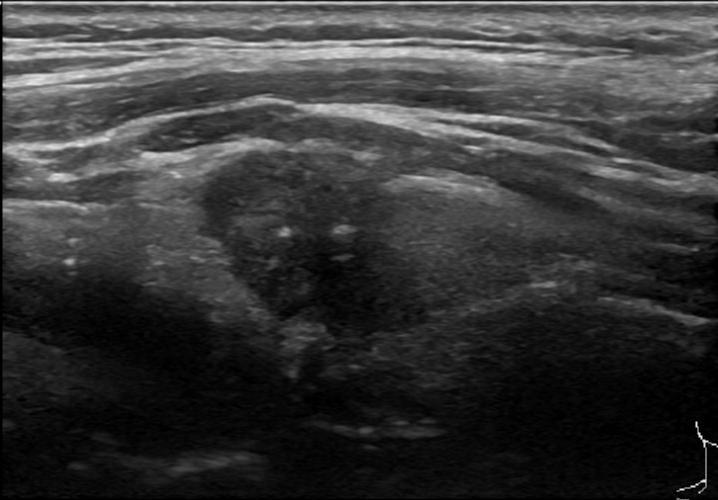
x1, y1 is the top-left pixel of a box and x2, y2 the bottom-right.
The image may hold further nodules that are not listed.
B-mode ultrasound of the thyroid.
Biopsy-proven malignant nodule at (x1=192 y1=138 x2=396 y2=317). It spans about a quarter of the image width.